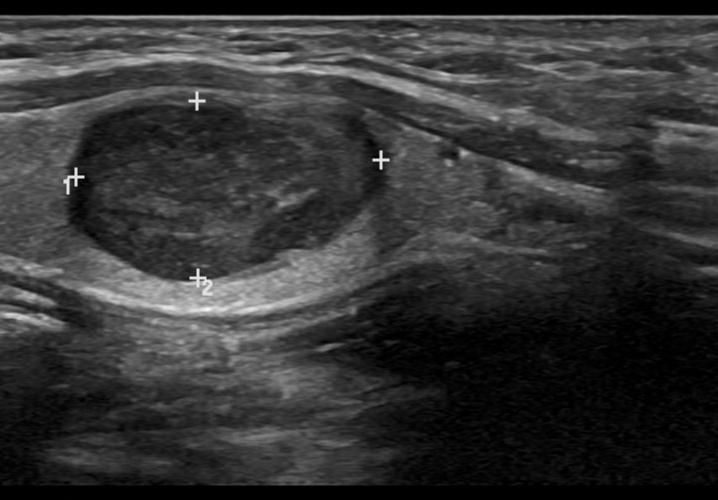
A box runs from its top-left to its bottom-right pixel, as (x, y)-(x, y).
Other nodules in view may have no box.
B-mode ultrasound of the thyroid.
There is a thyroid nodule at (60, 97)-(397, 287). Malignant on biopsy.